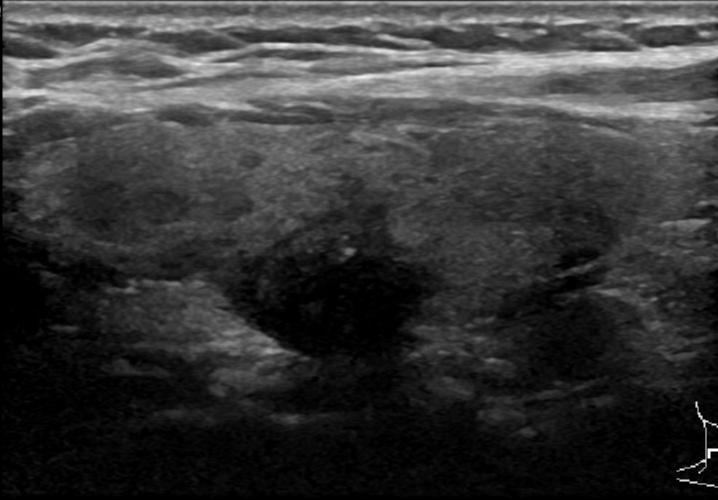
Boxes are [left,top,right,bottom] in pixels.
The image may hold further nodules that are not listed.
Still image from a thyroid ultrasound examination.
Biopsy-proven malignant nodule at [211,180,458,373]. It spans about a third of the image width.